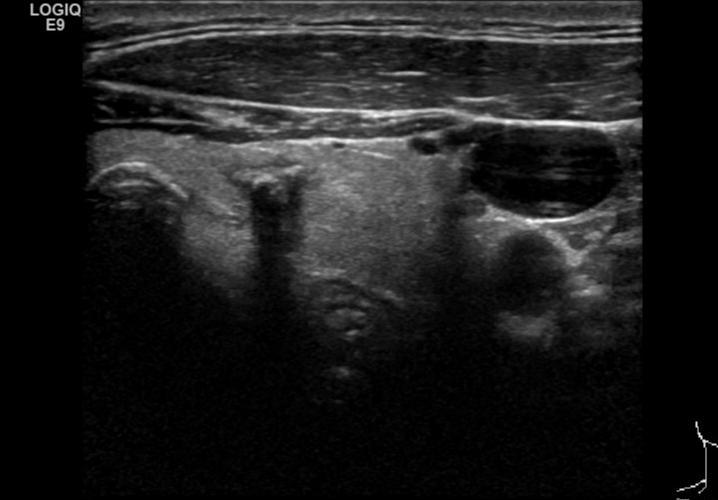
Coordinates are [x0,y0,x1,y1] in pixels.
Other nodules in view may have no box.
Ultrasound of the thyroid gland, two-dimensional grey-scale view.
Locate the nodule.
The nodule is at [223,149,316,209].
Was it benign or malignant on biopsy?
It was malignant on biopsy.